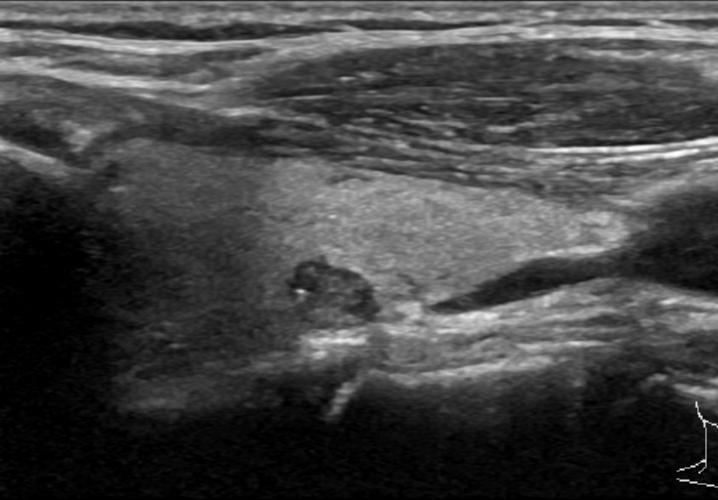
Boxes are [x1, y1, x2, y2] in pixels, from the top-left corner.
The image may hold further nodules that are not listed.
Grey-scale thyroid ultrasound image.
A nodule lies at [279, 244, 386, 336]. Biopsy result: malignant.